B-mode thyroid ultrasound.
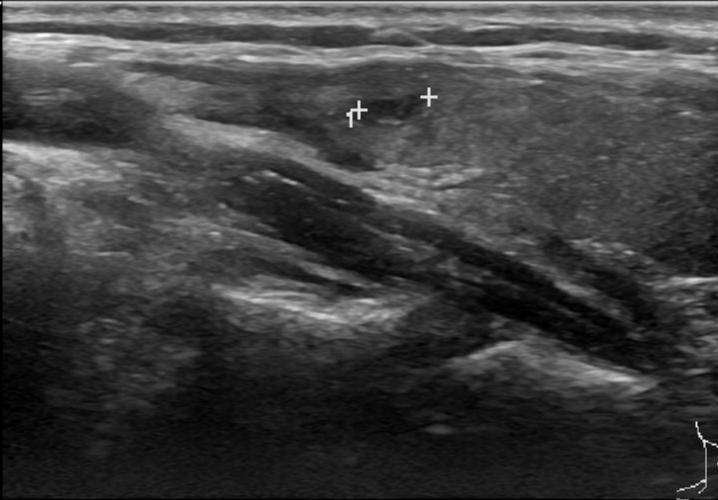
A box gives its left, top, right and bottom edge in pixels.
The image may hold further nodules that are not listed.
At [350, 87, 425, 137] there is a thyroid nodule that proved benign on biopsy. It spans about a tenth of the image width.